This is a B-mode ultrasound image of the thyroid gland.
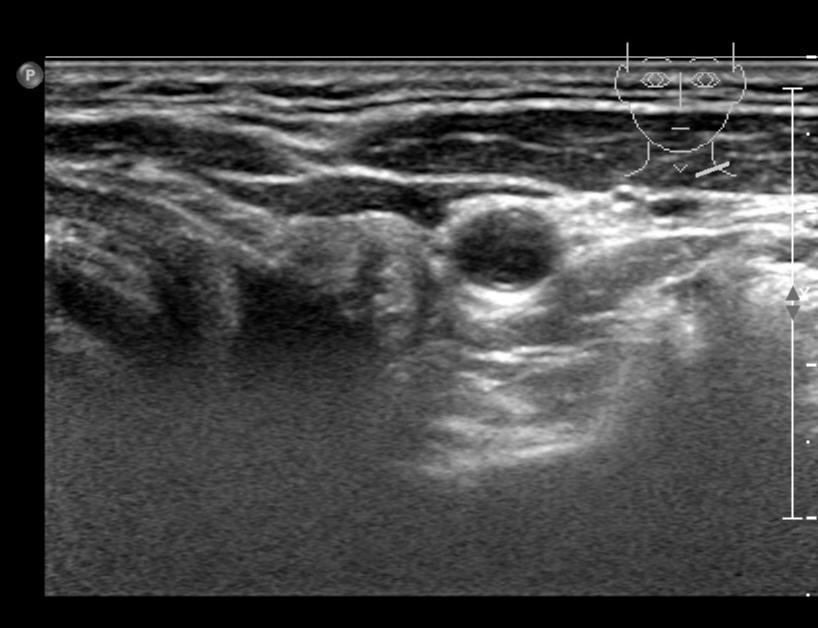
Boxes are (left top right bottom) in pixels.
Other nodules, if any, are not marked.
At (363 240 435 363) there is a thyroid nodule that proved malignant on biopsy. It spans less than a tenth of the image width.